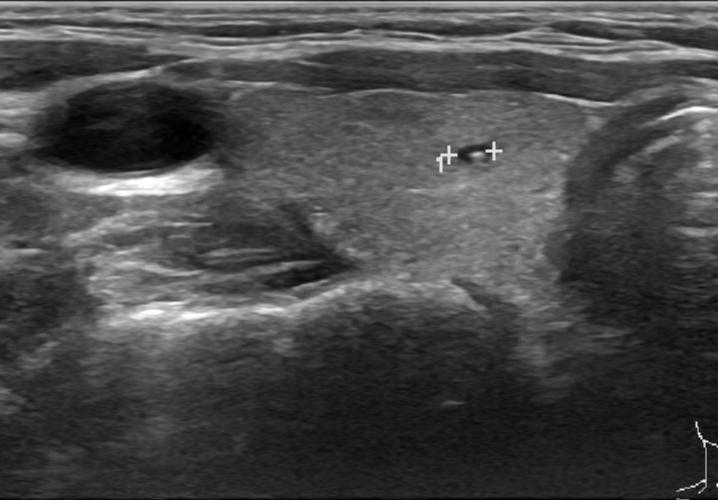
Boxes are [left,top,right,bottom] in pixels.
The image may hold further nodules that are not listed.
Ultrasound of the thyroid gland, two-dimensional grey-scale view.
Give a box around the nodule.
[457,138,488,167]
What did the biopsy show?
It was benign on biopsy.